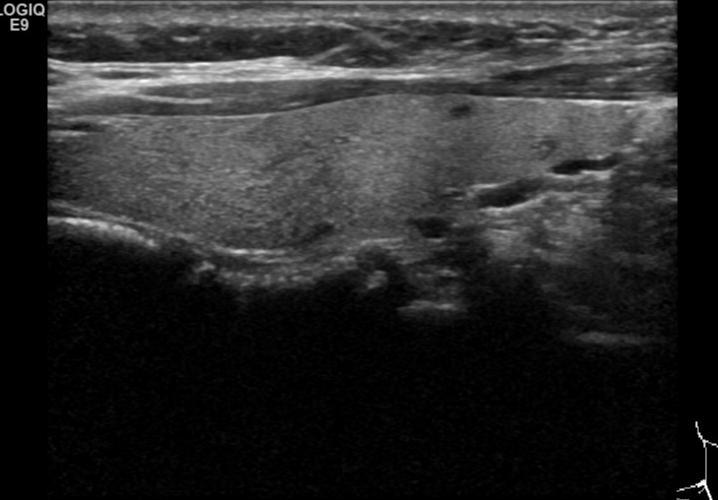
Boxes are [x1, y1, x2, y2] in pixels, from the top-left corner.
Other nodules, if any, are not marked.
Grey-scale thyroid ultrasound image.
A thyroid nodule is seen at [533, 127, 566, 159]. It spans less than a tenth of the image width. It was benign on biopsy.